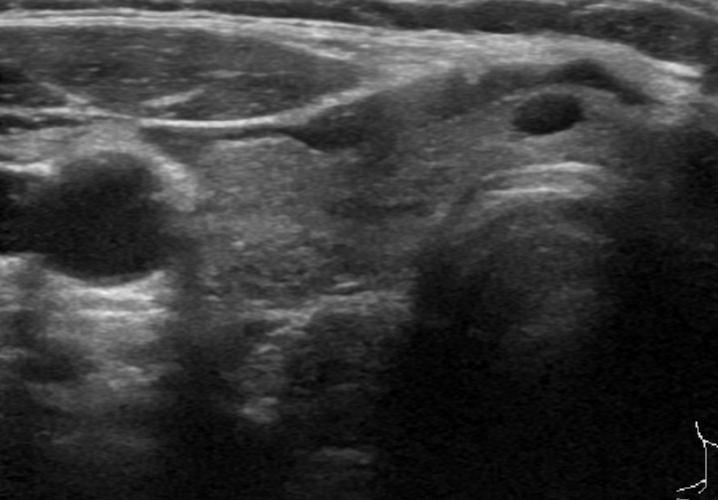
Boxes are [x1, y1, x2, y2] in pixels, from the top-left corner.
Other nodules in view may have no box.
This is a B-mode ultrasound image of the thyroid gland.
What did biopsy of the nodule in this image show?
Biopsy showed a benign nodule.
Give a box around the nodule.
At [505, 79, 599, 147].